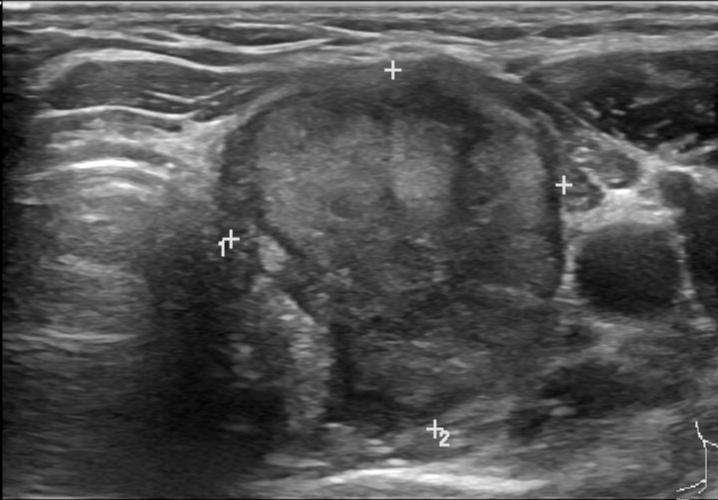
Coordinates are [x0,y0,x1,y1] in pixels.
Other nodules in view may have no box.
B-mode ultrasound of the thyroid.
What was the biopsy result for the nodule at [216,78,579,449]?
Biopsy showed a malignant nodule.